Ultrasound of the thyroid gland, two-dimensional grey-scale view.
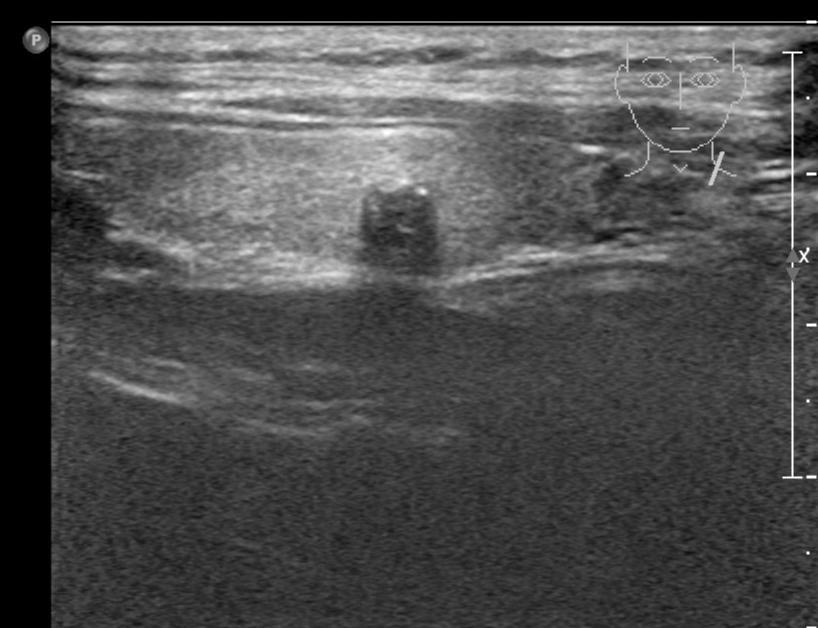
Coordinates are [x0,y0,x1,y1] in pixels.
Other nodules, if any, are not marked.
There is a thyroid nodule at [347,169,452,279]. The biopsy-confirmed diagnosis is malignant.